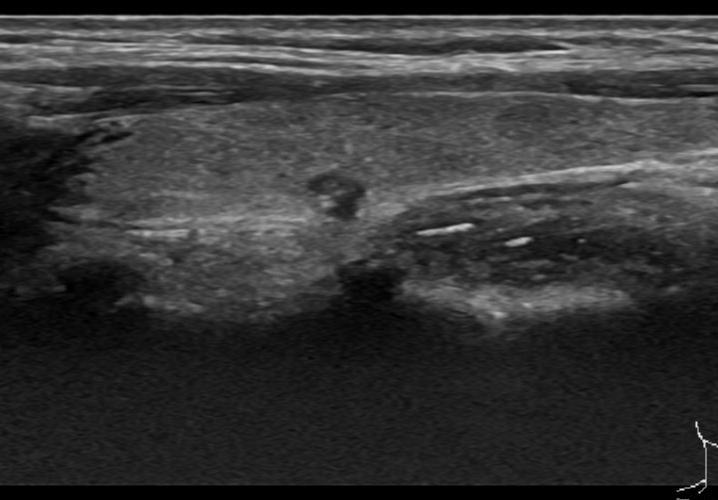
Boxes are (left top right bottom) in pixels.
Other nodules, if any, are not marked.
B-mode ultrasound of the thyroid.
A nodule lies at (305 160 378 222). Biopsy result: benign.